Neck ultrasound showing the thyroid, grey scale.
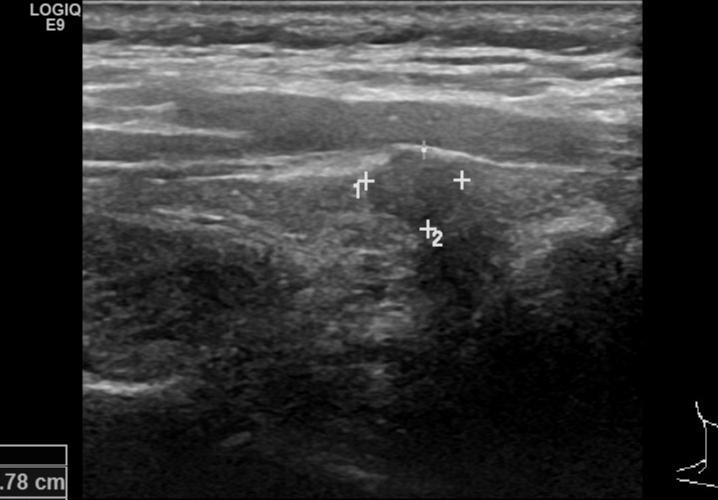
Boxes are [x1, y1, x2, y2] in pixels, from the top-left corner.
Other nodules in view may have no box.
Location: [366, 146, 458, 220]
Pathology: malignant